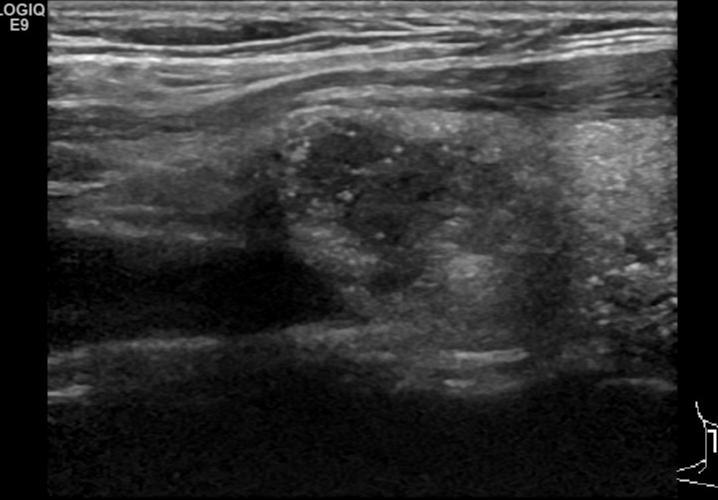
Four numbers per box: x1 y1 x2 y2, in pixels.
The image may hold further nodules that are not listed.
B-mode ultrasound of the thyroid.
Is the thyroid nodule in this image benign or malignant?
Malignant on biopsy.
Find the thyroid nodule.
The nodule is at (243 104 522 310).